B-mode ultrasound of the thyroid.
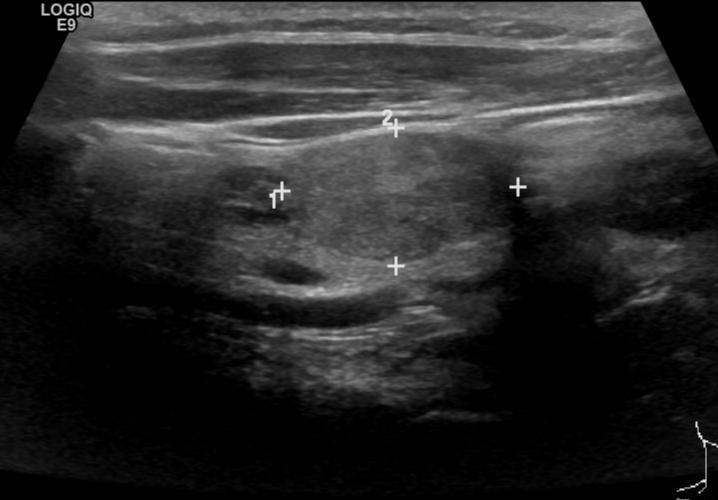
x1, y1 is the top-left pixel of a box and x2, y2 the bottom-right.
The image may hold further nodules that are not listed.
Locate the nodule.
(x1=277 y1=130 x2=519 y2=264)
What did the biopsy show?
It was benign on biopsy.